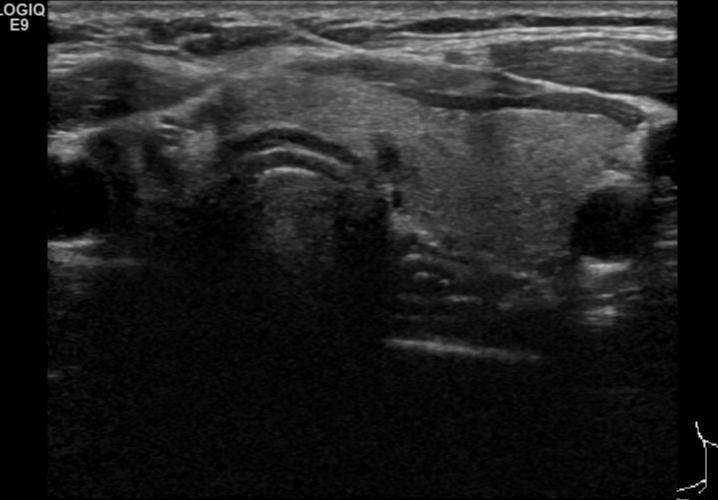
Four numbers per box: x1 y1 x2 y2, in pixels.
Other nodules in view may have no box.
B-mode ultrasound of the thyroid.
There is a thyroid nodule at (364 118 422 198). Its width is under a tenth of the image's. Biopsy showed it to be malignant.